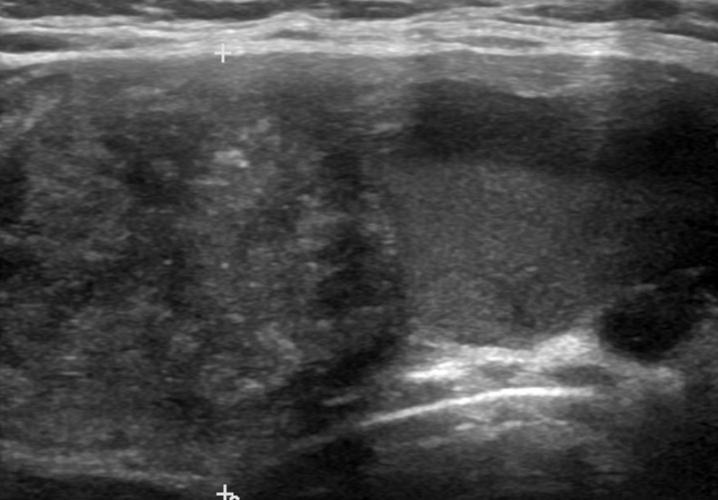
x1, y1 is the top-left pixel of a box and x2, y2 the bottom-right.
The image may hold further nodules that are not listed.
Still image from a thyroid ultrasound examination.
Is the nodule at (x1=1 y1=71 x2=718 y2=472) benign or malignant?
Malignant.